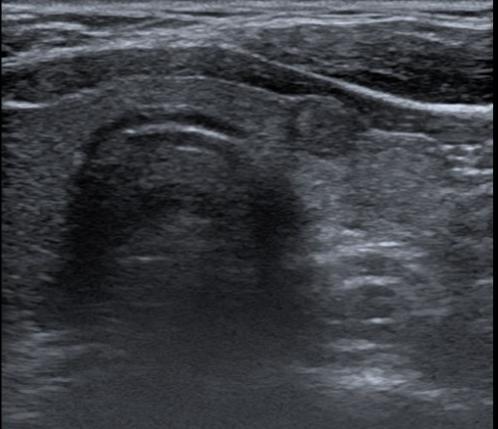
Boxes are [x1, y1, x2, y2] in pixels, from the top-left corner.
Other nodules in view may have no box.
Ultrasound of the thyroid gland, two-dimensional grey-scale view.
Finding: The nodule is at [279, 82, 361, 165].
Outcome: Benign.